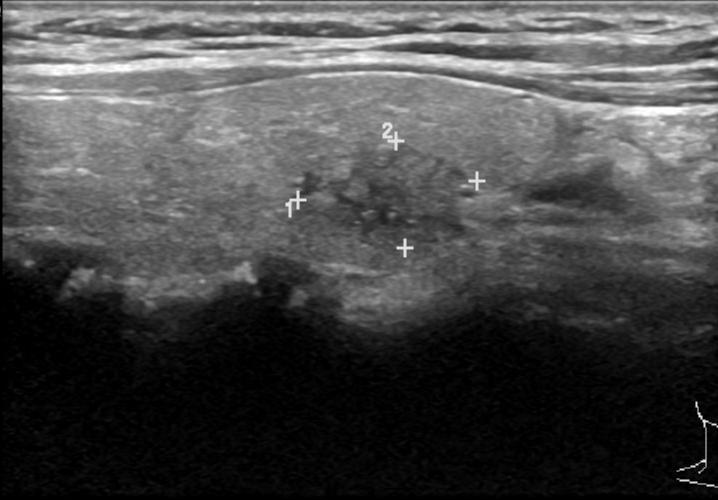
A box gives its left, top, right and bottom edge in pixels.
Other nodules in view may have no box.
Neck ultrasound showing the thyroid, grey scale.
Finding: A nodule lies at [296, 148, 473, 239]. Its width is about a quarter of the image's.
Outcome: Benign.